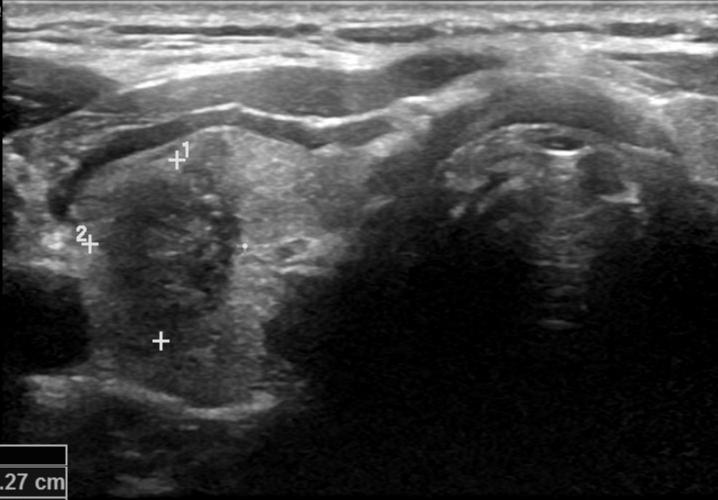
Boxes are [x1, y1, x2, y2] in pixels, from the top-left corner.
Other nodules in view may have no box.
Thyroid sonogram, B-mode.
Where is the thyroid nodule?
[106, 160, 240, 331]
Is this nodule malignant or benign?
Malignant on biopsy.